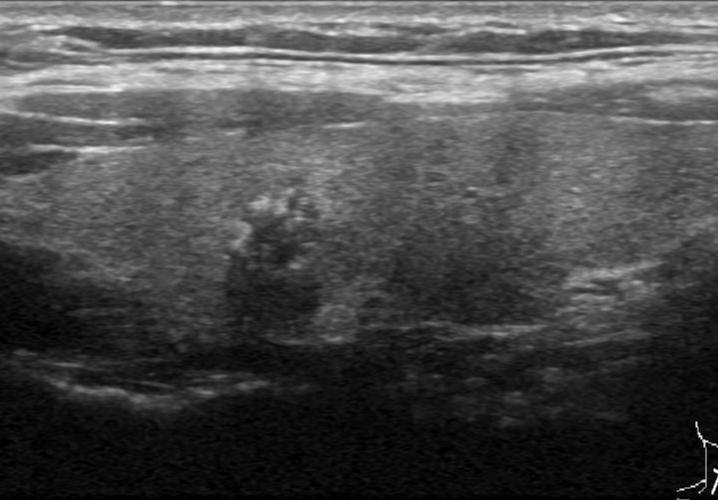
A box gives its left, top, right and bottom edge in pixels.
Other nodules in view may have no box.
B-mode thyroid ultrasound.
Thyroid nodule at [228, 175, 327, 282]. Biopsy confirmed a malignant nodule.